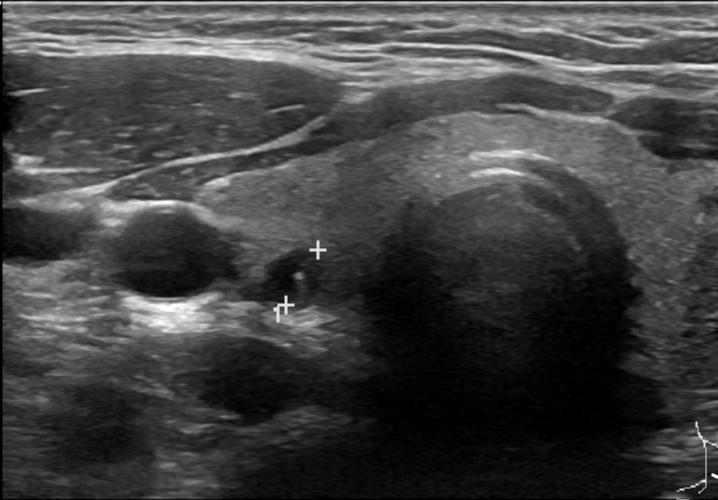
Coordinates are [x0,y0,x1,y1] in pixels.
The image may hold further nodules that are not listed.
B-mode ultrasound of the thyroid.
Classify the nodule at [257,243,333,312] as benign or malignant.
Biopsy showed a benign nodule.